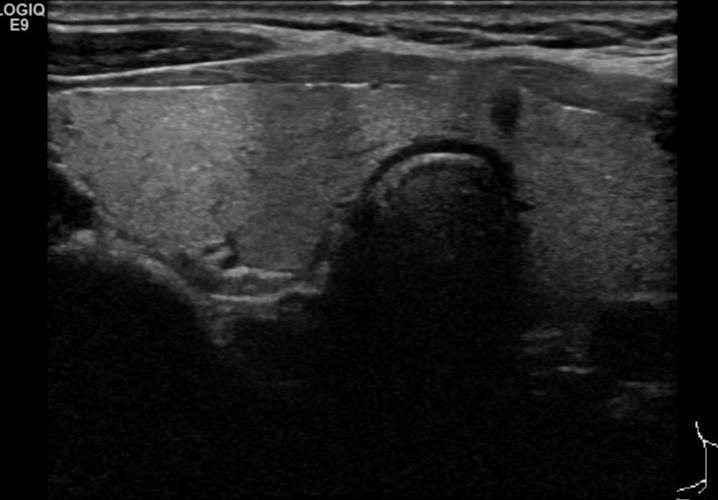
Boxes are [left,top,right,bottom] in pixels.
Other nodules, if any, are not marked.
B-mode ultrasound of the thyroid.
A thyroid nodule is seen at [483,72,531,141]. Biopsy result: malignant.